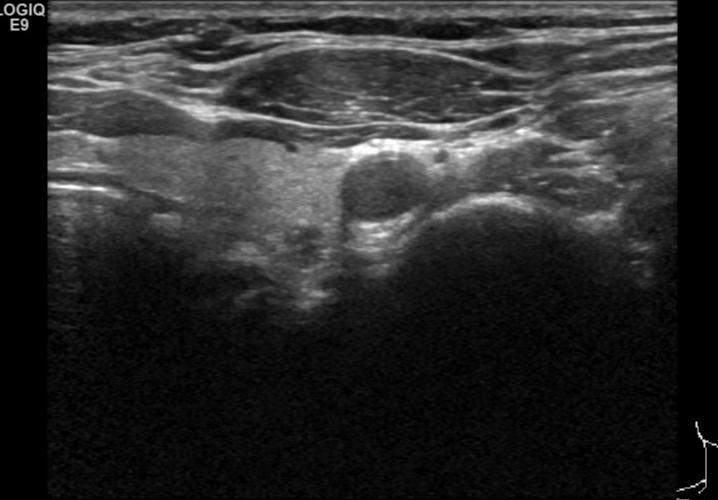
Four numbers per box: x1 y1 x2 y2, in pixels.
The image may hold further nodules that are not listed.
B-mode thyroid ultrasound.
FINDINGS
A thyroid nodule is seen at (270 211 332 291). Its width is under a tenth of the image's.
BIOPSY
Malignant.